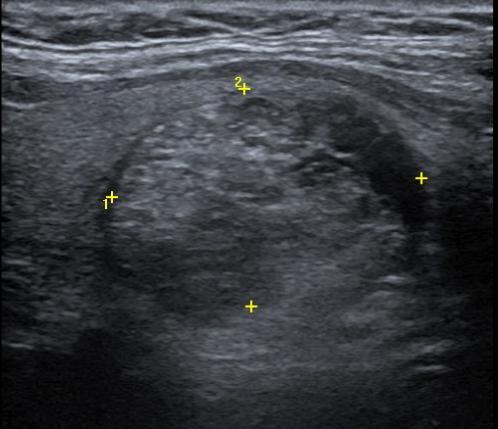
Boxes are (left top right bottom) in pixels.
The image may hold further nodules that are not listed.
Still image from a thyroid ultrasound examination.
A malignant thyroid nodule, confirmed by biopsy, at (109 97 416 310).